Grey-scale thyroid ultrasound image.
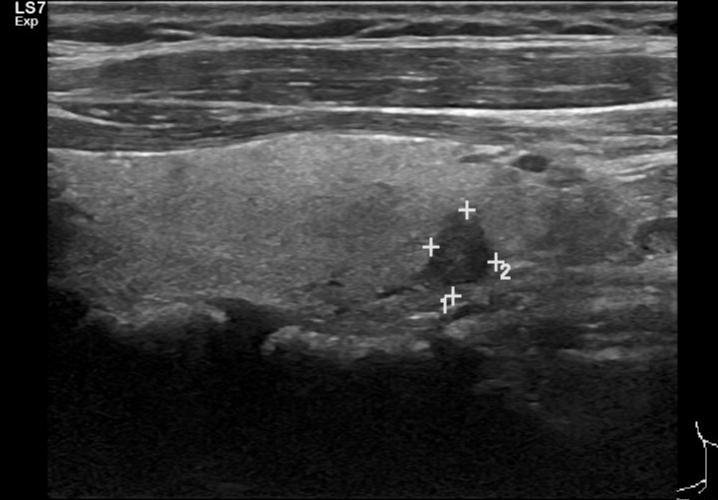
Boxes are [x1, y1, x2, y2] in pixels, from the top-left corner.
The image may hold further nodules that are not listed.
Thyroid nodule at [421, 204, 497, 292]. It was malignant on biopsy.